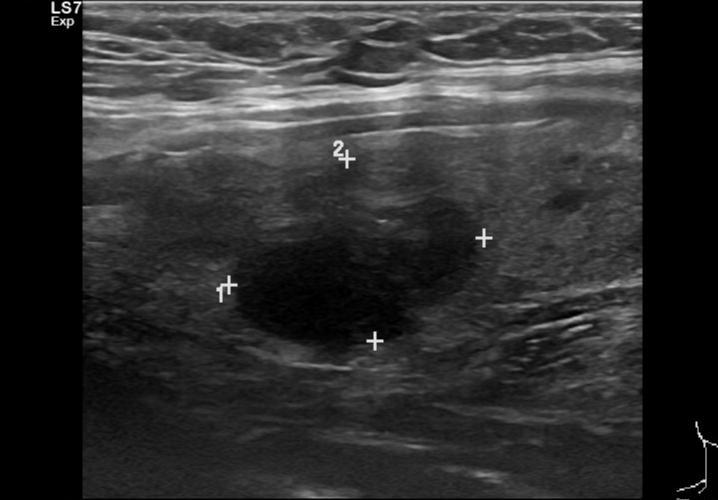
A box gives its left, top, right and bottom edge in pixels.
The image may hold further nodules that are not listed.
Still image from a thyroid ultrasound examination.
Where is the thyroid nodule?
[225, 164, 489, 351]
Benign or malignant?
It was malignant on biopsy.